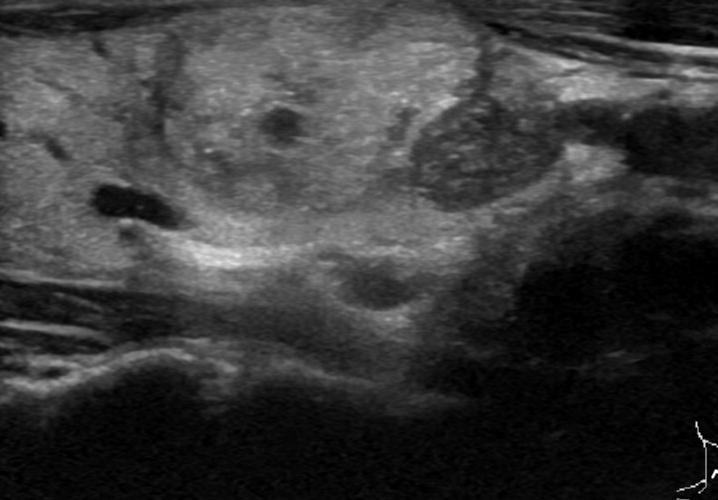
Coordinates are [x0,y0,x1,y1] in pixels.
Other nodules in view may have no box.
Grey-scale thyroid ultrasound image.
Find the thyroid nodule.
The nodule is at [136,1,500,211].
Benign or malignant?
Malignant.